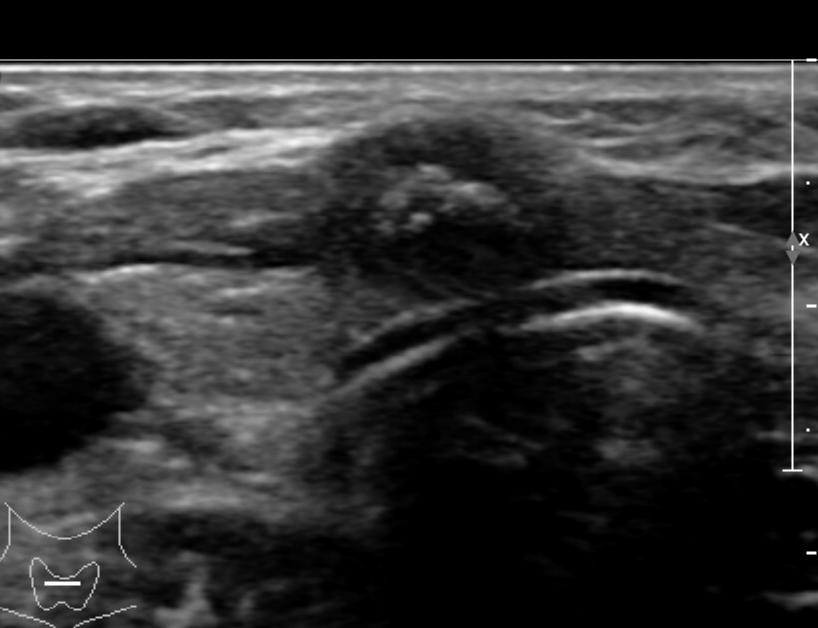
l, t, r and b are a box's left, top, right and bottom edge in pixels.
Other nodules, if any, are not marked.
Thyroid sonogram, B-mode.
A thyroid nodule occupies (l=299, t=117, r=572, b=291). Biopsy result: malignant.